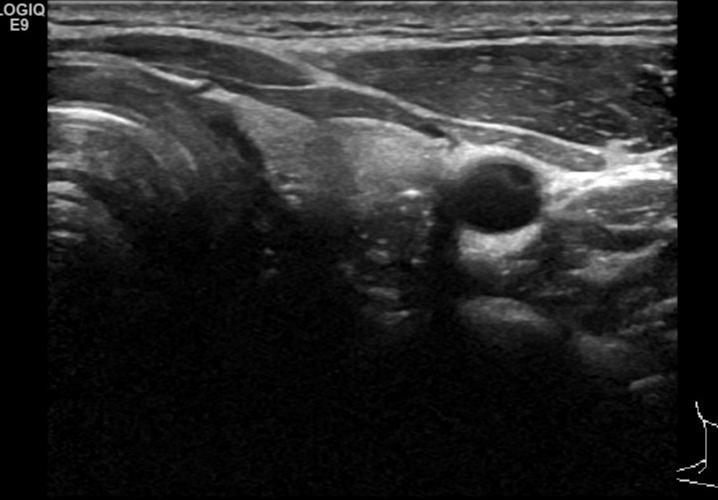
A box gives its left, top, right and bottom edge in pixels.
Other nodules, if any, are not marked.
Neck ultrasound showing the thyroid, grey scale.
Location: [356, 173, 442, 313]
Pathology: malignant